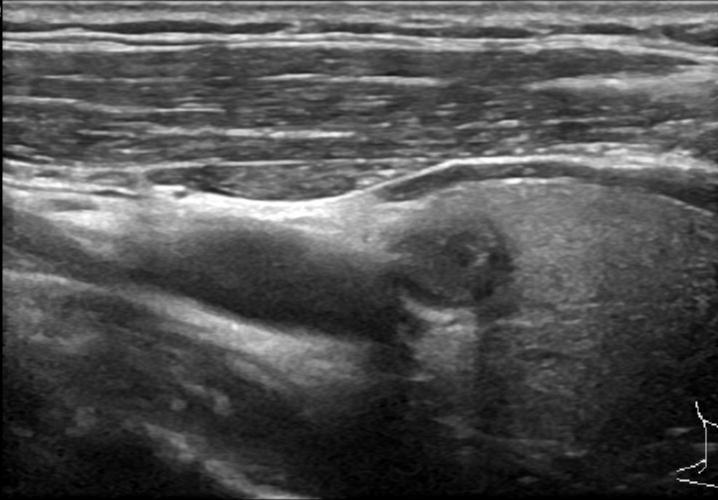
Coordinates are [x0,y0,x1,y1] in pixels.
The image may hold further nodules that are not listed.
B-mode ultrasound of the thyroid.
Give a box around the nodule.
At [384,206,526,318].
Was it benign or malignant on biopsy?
Malignant on biopsy.